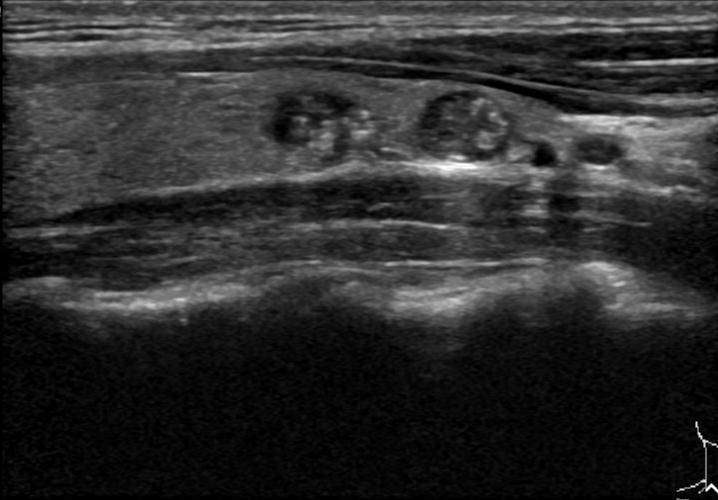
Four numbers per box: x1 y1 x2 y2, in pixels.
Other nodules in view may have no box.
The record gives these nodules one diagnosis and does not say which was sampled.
B-mode thyroid ultrasound.
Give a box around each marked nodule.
Two nodules, left to right: (255 74 370 180); (409 77 518 172).
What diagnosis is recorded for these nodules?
Recorded diagnosis for the nodules together: malignant.